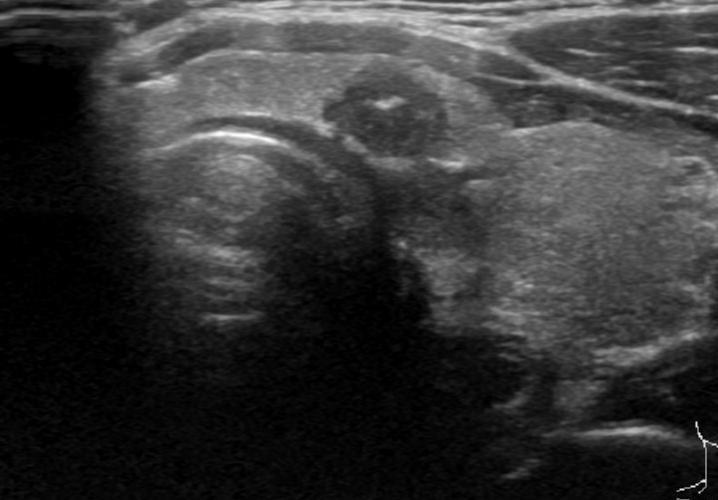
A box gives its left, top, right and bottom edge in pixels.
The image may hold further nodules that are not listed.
Thyroid sonogram, B-mode.
Finding: Thyroid nodule at [319, 62, 453, 168].
Outcome: Malignant.